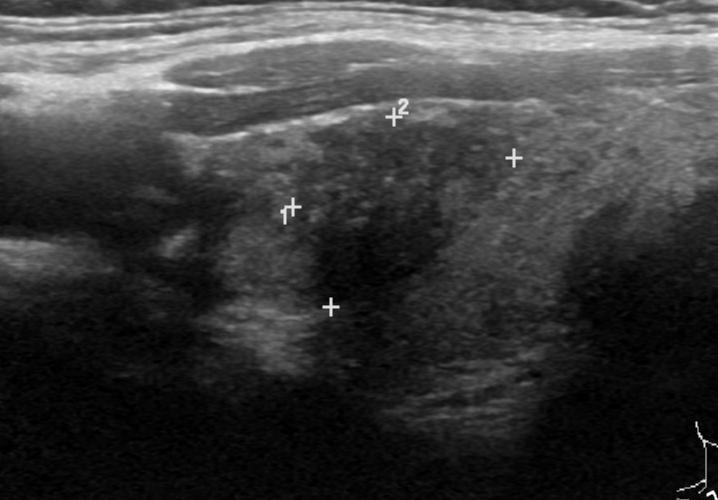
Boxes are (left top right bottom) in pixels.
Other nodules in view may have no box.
Neck ultrasound showing the thyroid, grey scale.
Malignant nodule (biopsy-confirmed): (296 109 511 291).